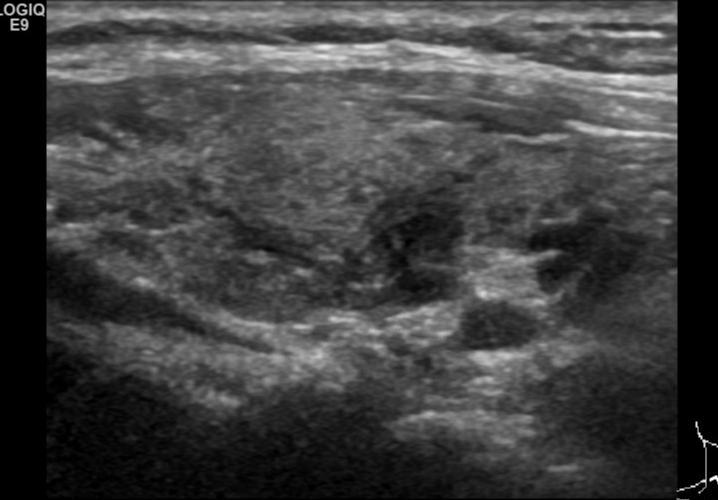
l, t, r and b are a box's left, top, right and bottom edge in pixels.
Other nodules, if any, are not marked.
Grey-scale thyroid ultrasound image.
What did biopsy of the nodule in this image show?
Malignant on biopsy.
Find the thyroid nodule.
At (l=357, t=163, r=484, b=314).